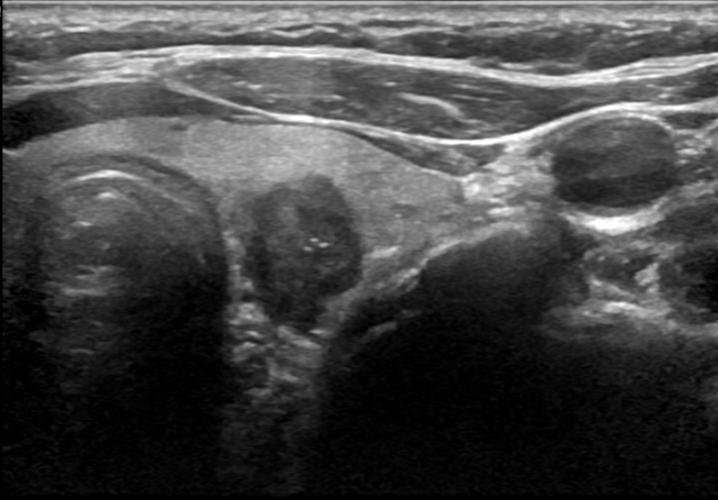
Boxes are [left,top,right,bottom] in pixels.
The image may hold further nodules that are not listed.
This is a B-mode ultrasound image of the thyroid gland.
Pathology: malignant
Location: [235,164,372,343]